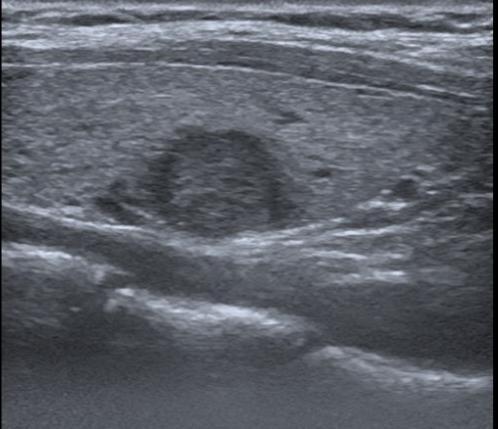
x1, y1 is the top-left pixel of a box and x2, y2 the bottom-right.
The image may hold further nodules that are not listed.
B-mode thyroid ultrasound.
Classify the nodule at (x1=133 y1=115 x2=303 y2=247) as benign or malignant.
It was malignant on biopsy.